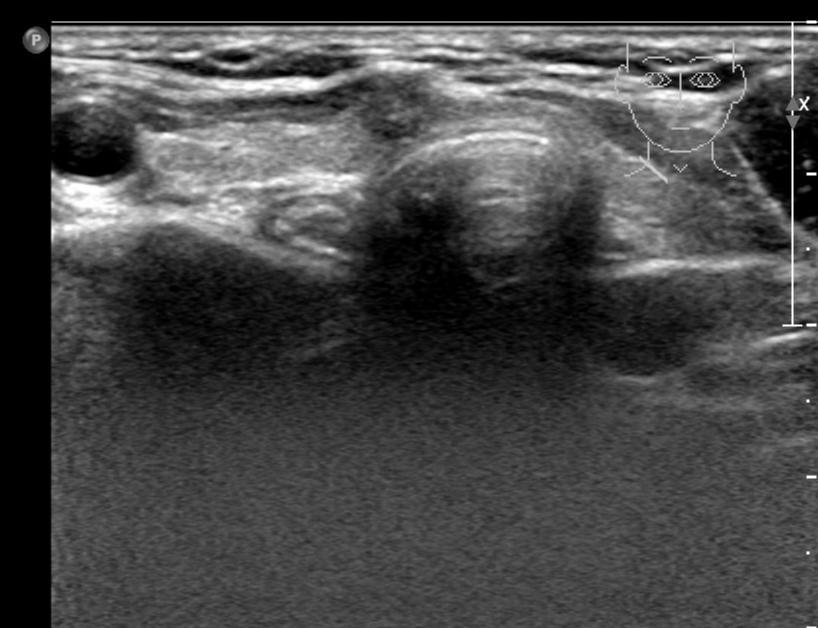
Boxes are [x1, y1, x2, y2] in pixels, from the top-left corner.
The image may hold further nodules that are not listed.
Still image from a thyroid ultrasound examination.
A nodule lies at [348, 71, 435, 149]. It was malignant on biopsy.